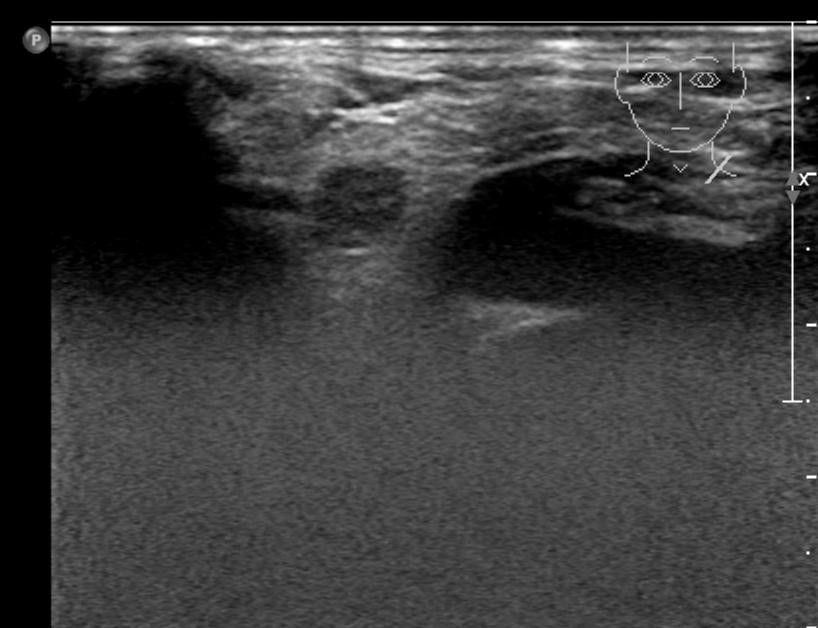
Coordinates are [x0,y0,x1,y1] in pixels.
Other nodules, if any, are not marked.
B-mode ultrasound of the thyroid.
A malignant thyroid nodule, confirmed by biopsy, at [301,149,421,247].